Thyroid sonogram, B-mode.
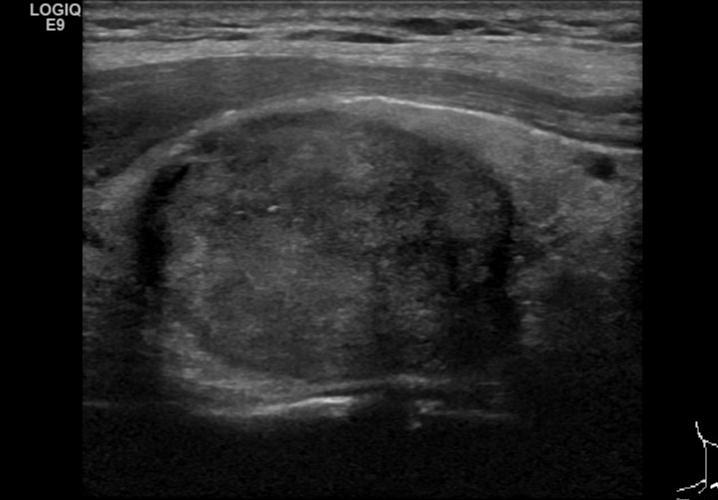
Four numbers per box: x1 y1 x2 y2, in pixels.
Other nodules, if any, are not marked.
Findings: A thyroid nodule is seen at (140 103 531 391).
Pathology: Malignant nodule.